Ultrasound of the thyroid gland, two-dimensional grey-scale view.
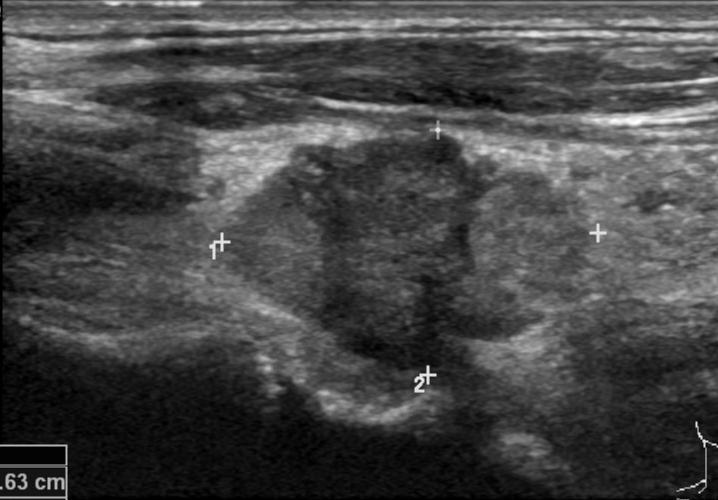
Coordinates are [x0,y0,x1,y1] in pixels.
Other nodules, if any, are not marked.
{"nodules": [{"box": [220,129,595,387]}], "biopsy": "malignant"}